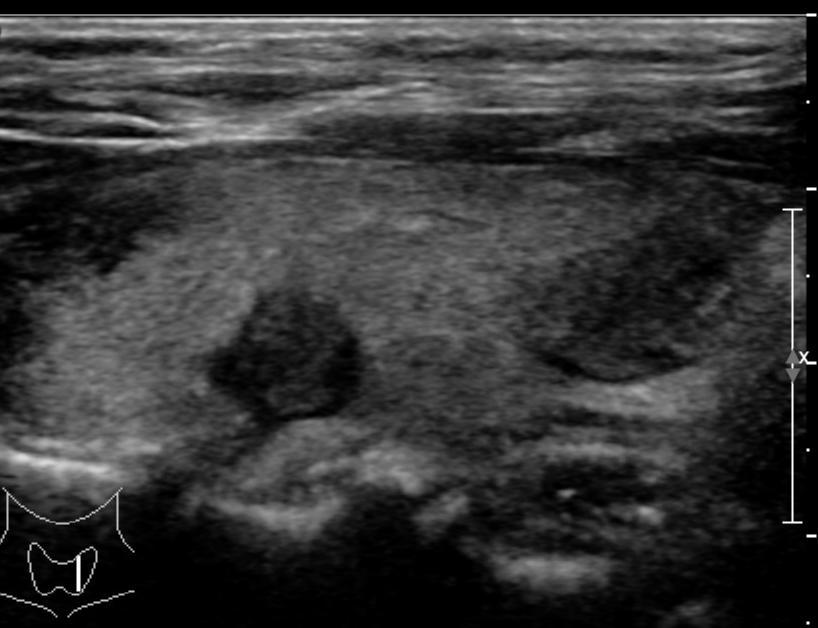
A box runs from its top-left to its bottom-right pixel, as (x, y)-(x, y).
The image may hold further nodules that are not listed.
B-mode ultrasound of the thyroid.
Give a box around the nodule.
(181, 275)-(391, 435)
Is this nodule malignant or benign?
Biopsy showed a malignant nodule.